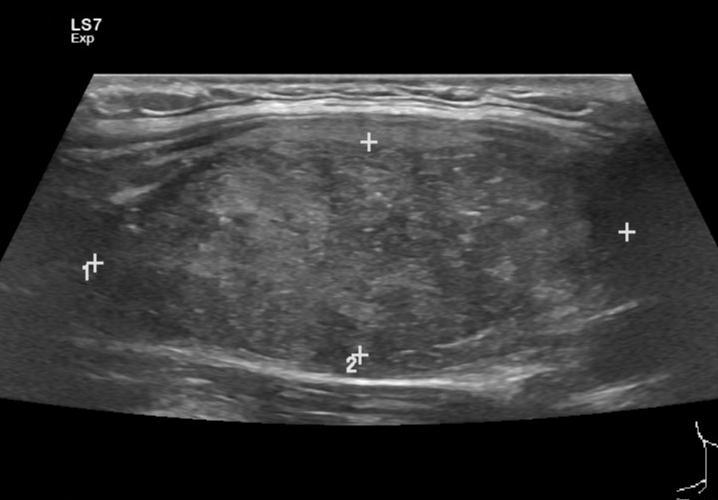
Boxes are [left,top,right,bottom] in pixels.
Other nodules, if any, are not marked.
B-mode ultrasound of the thyroid.
{"nodules": [{"box": [109,133,655,368]}], "biopsy": "malignant"}